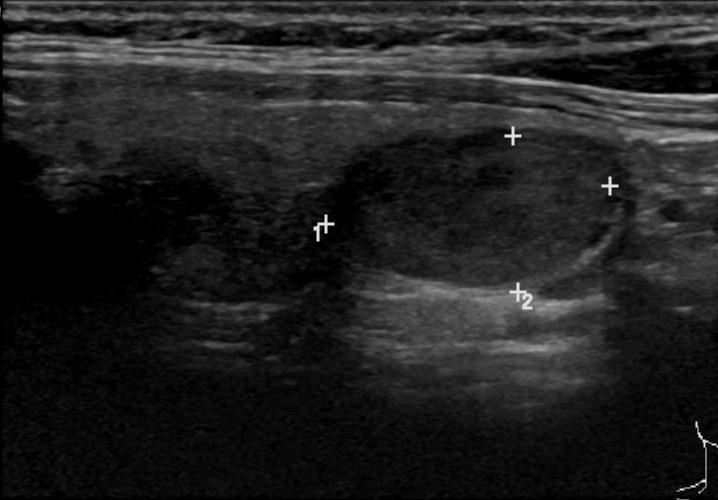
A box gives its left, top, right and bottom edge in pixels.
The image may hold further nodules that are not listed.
Still image from a thyroid ultrasound examination.
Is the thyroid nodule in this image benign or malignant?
Biopsy showed a benign nodule.
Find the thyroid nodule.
At [326, 125, 625, 287].